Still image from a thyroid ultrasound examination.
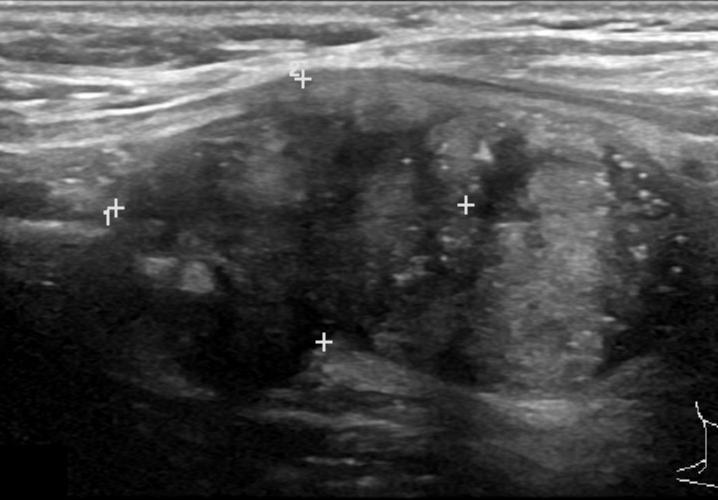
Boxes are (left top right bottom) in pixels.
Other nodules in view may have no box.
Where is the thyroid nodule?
The nodule is at (123 90 454 336).
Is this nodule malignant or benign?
Malignant.